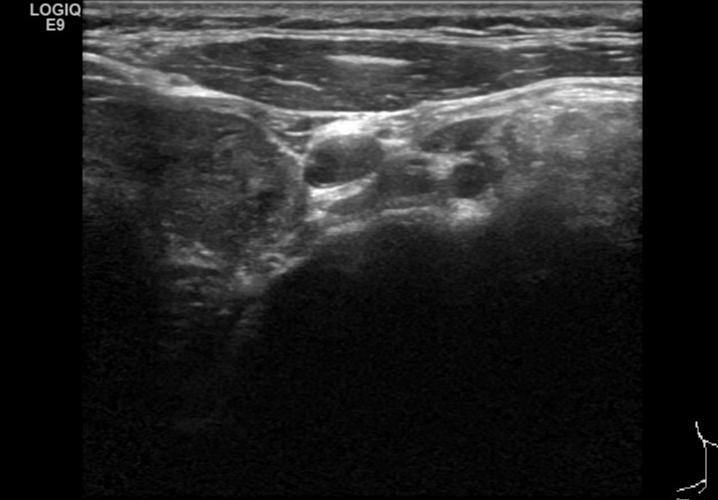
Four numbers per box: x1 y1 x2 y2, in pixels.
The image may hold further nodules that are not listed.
This is a B-mode ultrasound image of the thyroid gland.
At (175 106 293 254) there is a thyroid nodule that proved malignant on biopsy.